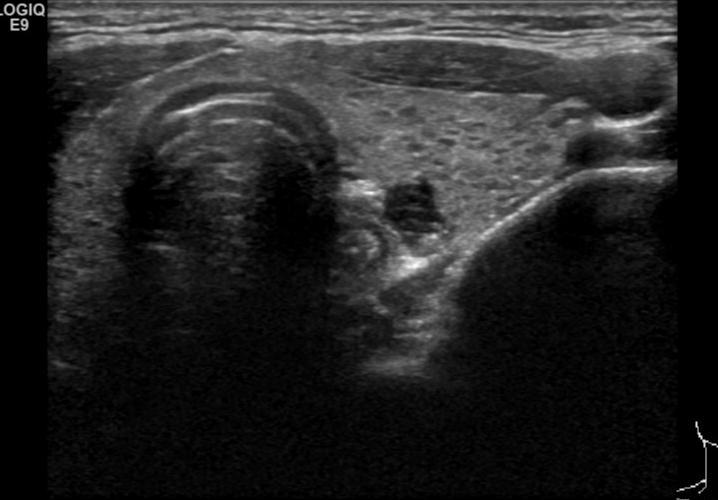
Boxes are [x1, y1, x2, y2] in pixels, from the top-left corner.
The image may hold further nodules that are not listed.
B-mode ultrasound of the thyroid.
FINDINGS
A thyroid nodule is seen at [376, 170, 446, 259].
BIOPSY
Malignant nodule.